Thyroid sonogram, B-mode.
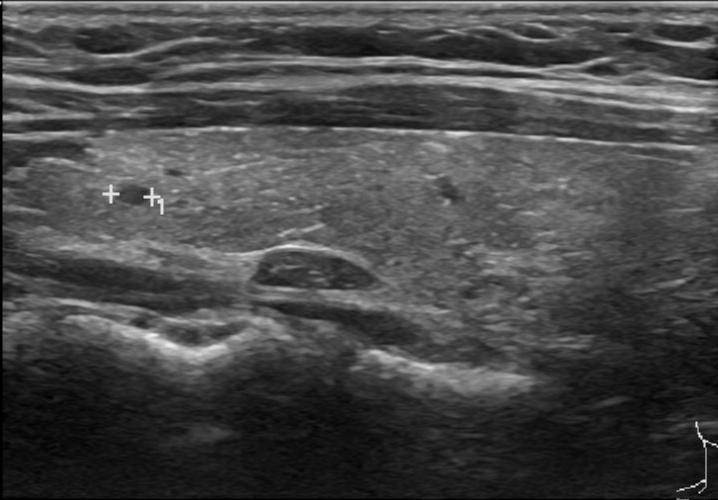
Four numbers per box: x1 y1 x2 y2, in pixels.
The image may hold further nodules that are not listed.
A thyroid nodule is seen at (116 169 147 218). It spans less than a tenth of the image width. Biopsy result: benign.